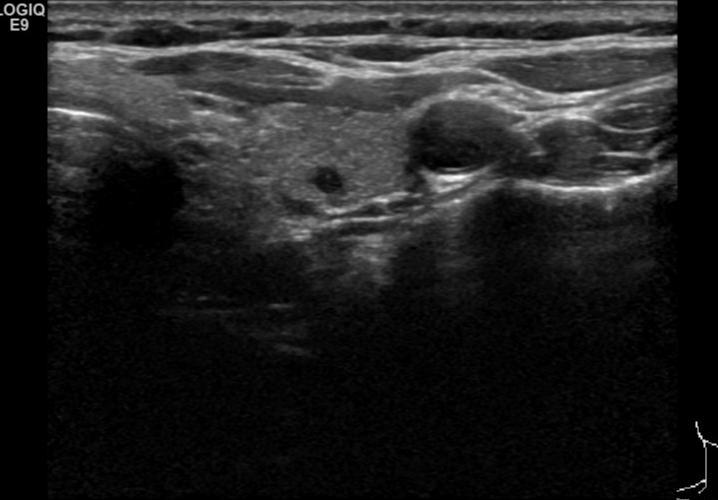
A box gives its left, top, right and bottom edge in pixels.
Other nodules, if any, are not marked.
B-mode ultrasound of the thyroid.
Pathology: benign
Location: [302, 157, 353, 206]